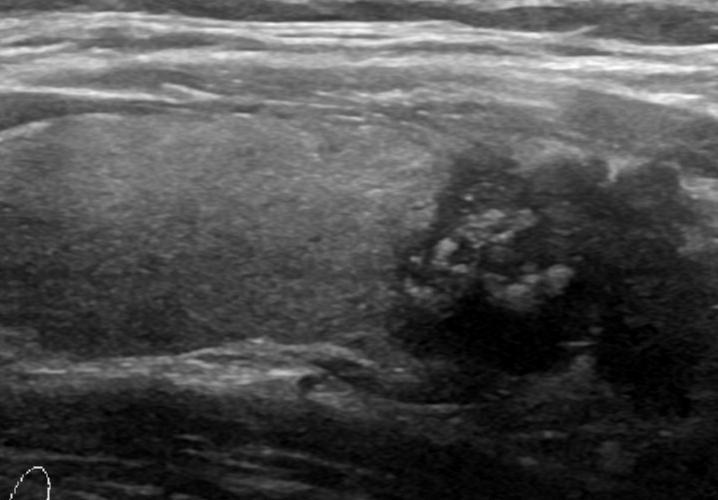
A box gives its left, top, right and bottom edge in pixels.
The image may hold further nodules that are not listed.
Ultrasound of the thyroid gland, two-dimensional grey-scale view.
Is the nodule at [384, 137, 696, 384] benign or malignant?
It was malignant on biopsy.